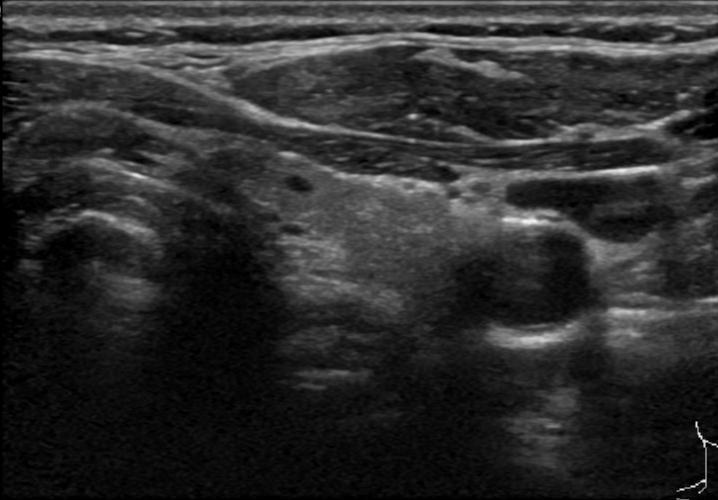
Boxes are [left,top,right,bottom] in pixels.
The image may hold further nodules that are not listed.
Neck ultrasound showing the thyroid, grey scale.
There is a thyroid nodule at [277,162,321,200]. Biopsy result: benign.